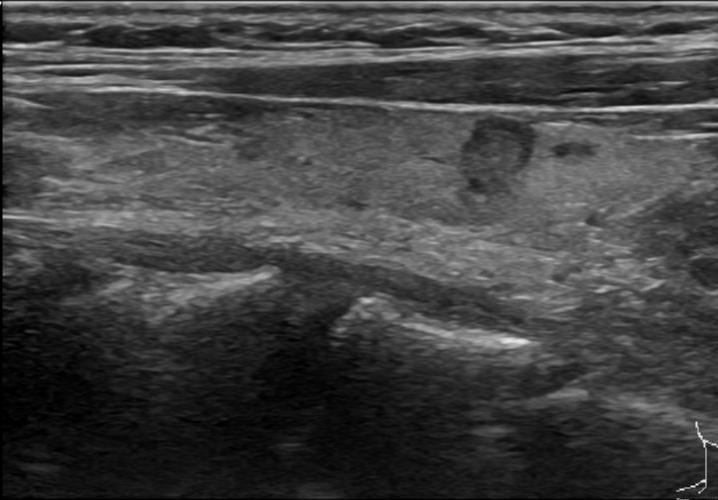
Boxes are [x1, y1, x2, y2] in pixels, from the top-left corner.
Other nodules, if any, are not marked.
Ultrasound of the thyroid gland, two-dimensional grey-scale view.
A thyroid nodule occupies [447, 104, 537, 201]. Biopsy confirmed a malignant nodule.